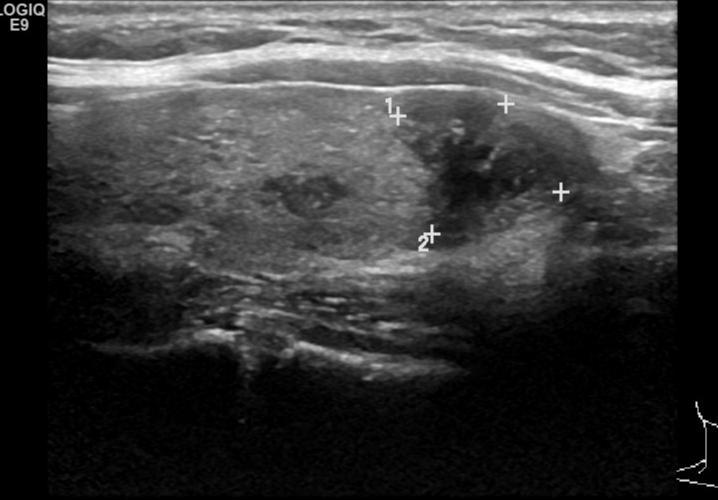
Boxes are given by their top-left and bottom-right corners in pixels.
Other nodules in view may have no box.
Neck ultrasound showing the thyroid, grey scale.
Biopsy-proven malignant nodule at (392,113) to (550,230). It spans about a fifth of the image width.